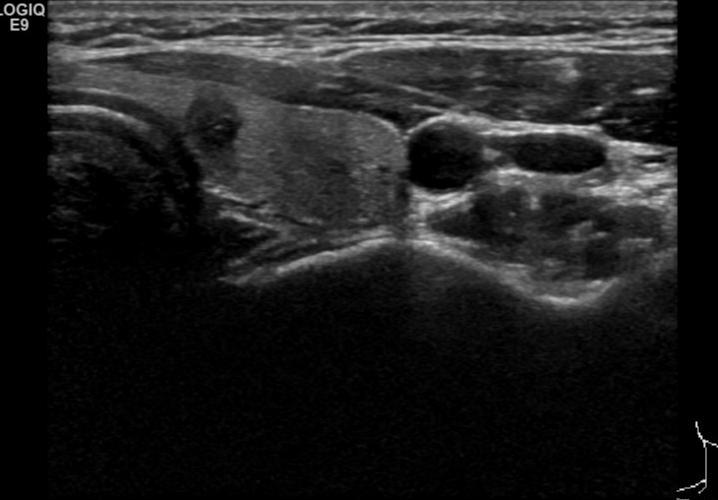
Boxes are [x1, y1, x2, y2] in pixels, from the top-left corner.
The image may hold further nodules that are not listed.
B-mode ultrasound of the thyroid.
Finding: The nodule is at [173, 77, 251, 167].
Outcome: Malignant.